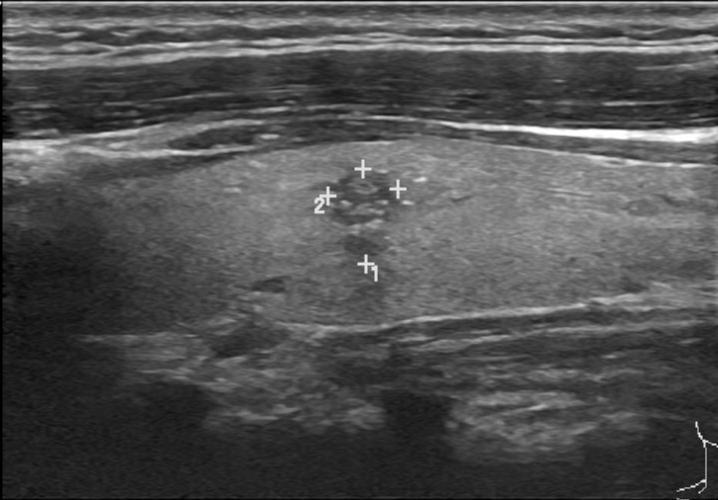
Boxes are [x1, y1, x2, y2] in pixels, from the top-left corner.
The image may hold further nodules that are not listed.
Still image from a thyroid ultrasound examination.
Ultrasound: A thyroid nodule occupies [325, 165, 396, 255].
Biopsy: Malignant.